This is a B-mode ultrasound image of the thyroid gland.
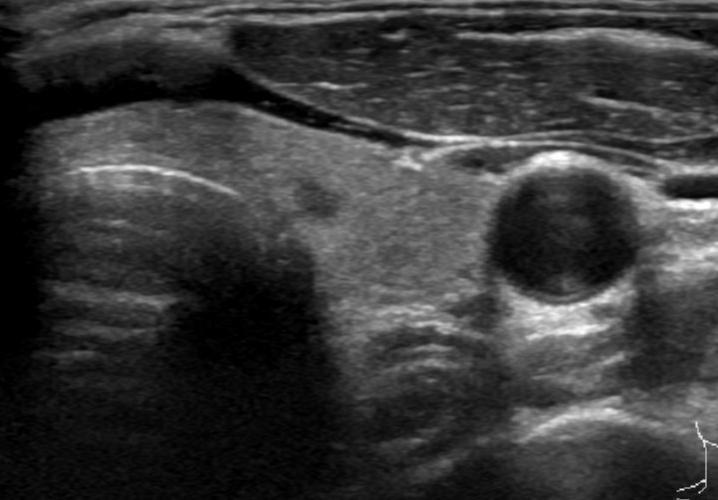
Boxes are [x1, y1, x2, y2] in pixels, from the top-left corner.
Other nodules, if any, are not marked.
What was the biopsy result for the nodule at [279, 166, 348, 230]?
Biopsy showed a malignant nodule.